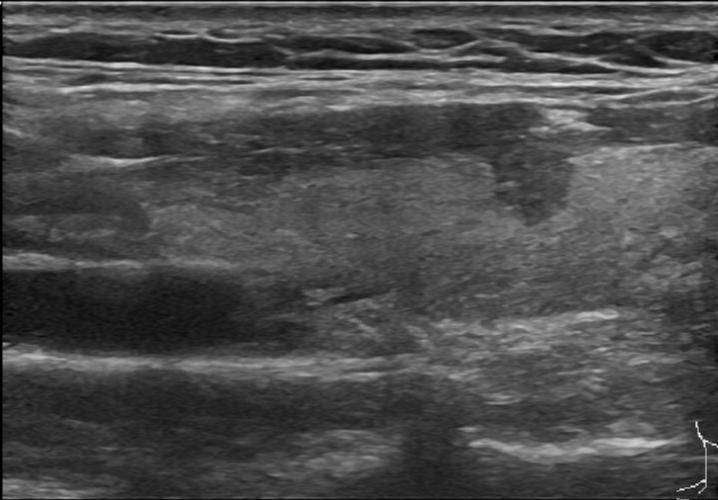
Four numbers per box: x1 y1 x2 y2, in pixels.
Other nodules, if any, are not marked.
This is a B-mode ultrasound image of the thyroid gland.
FINDINGS
Thyroid nodule at (485 135 583 235).
BIOPSY
Malignant.